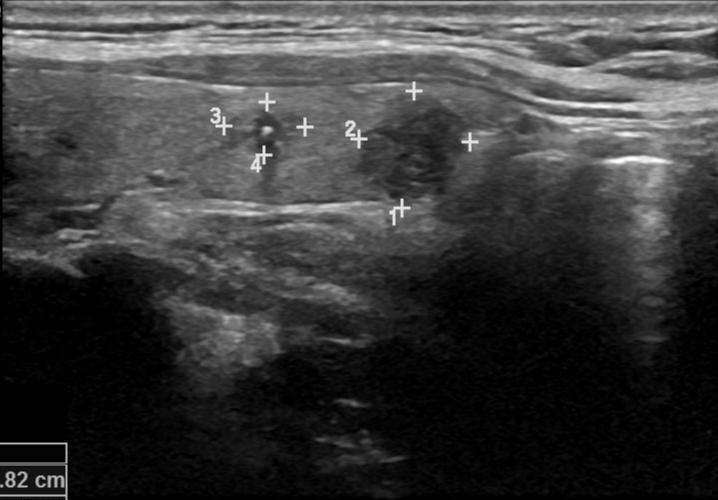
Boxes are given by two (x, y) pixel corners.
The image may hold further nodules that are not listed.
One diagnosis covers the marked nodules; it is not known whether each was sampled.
Neck ultrasound showing the thyroid, grey scale.
Location 1: (233, 105)-(292, 151)
Location 2: (360, 98)-(461, 206)
Diagnosis: malignant (for the image as a whole)